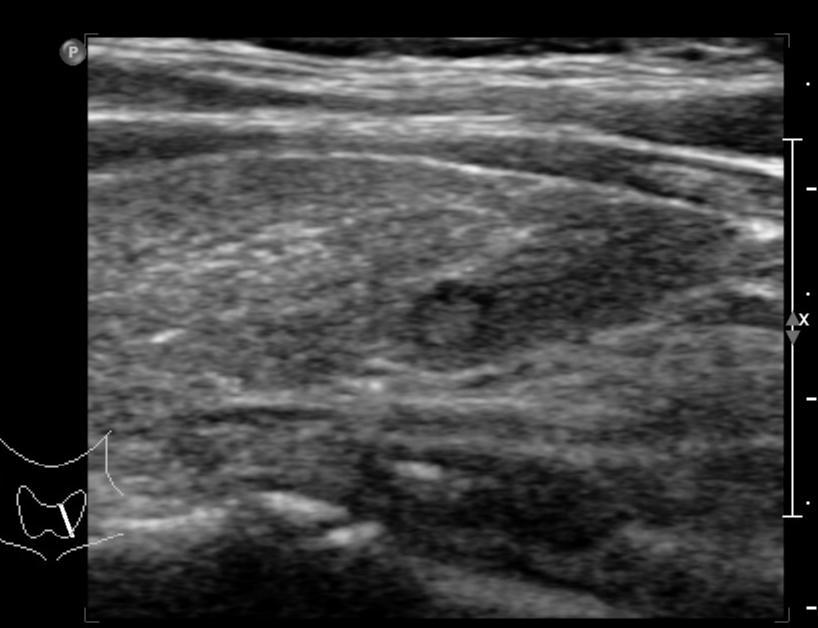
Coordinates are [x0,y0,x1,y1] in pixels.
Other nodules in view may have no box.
B-mode thyroid ultrasound.
nodule box: [402,275,499,362]
biopsy: benign